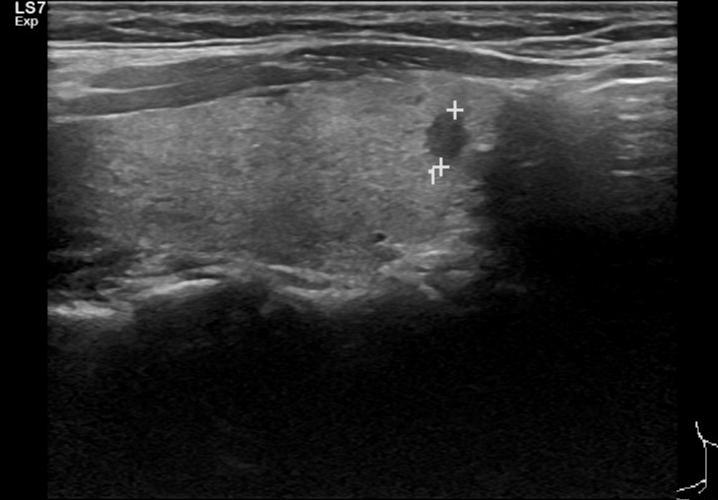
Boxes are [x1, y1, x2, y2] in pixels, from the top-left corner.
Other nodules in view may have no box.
Still image from a thyroid ultrasound examination.
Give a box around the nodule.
The nodule is at [419, 107, 468, 159].
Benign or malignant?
Malignant.